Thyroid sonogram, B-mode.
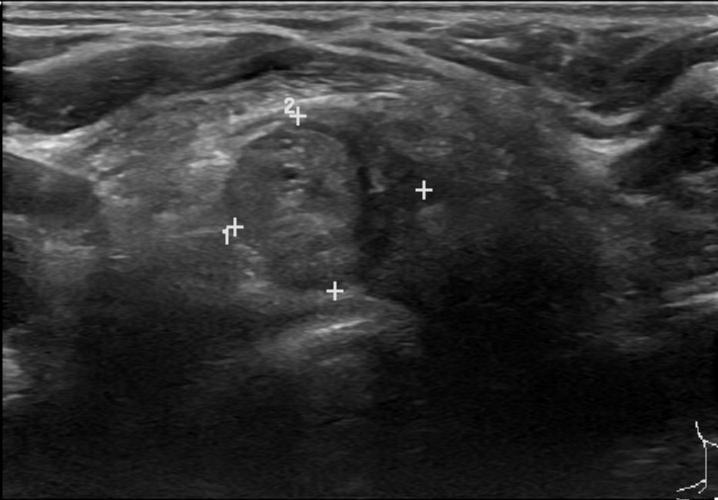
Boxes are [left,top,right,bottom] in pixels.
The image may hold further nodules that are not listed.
Biopsy-proven malignant nodule at [224,111,438,288]. It spans about a third of the image width.